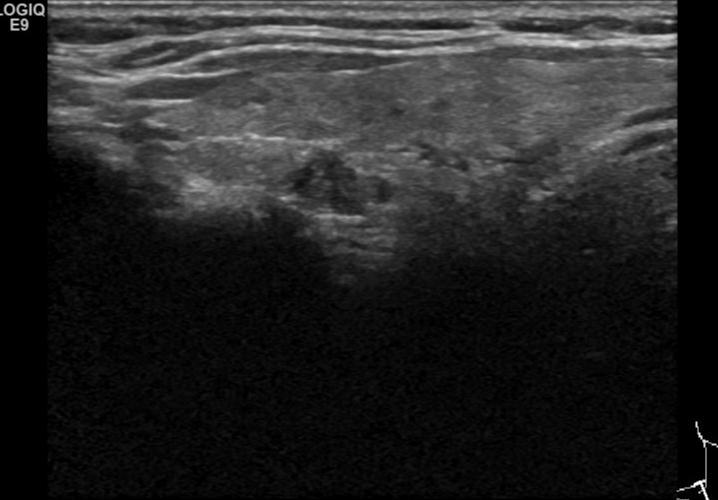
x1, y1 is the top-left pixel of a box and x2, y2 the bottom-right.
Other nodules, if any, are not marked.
B-mode ultrasound of the thyroid.
Nodule: (x1=267 y1=135 x2=395 y2=230)
Biopsy result: benign